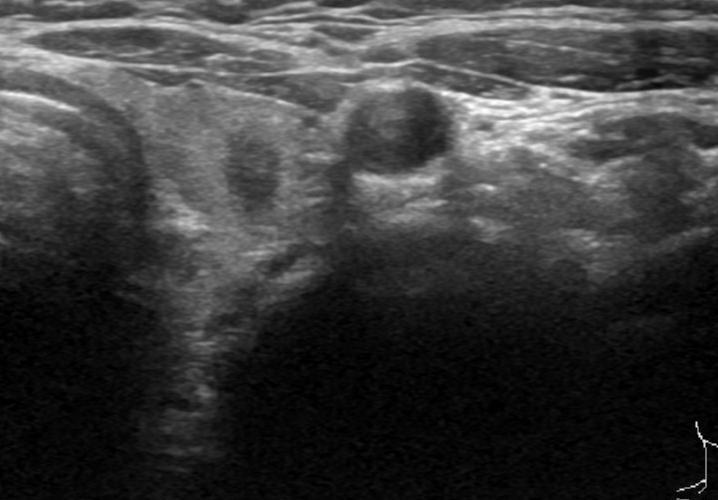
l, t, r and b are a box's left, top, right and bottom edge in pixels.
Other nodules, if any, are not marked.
B-mode ultrasound of the thyroid.
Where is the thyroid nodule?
(l=213, t=114, r=285, b=223)
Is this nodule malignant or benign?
Malignant on biopsy.